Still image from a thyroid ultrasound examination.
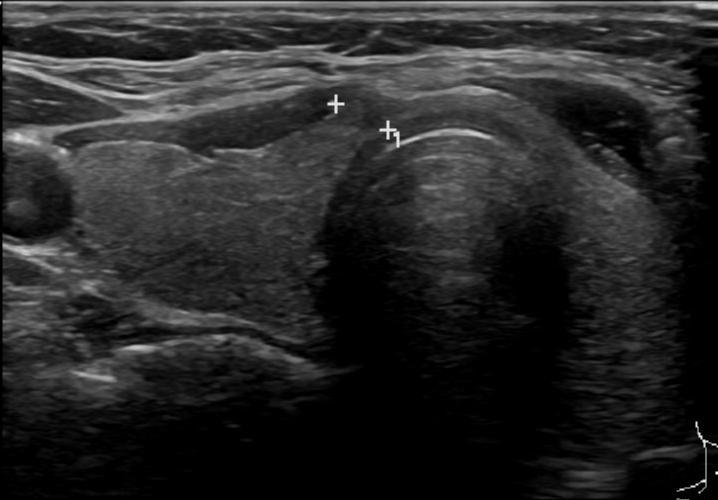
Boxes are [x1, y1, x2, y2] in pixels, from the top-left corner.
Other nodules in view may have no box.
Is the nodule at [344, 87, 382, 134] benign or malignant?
Benign on biopsy.